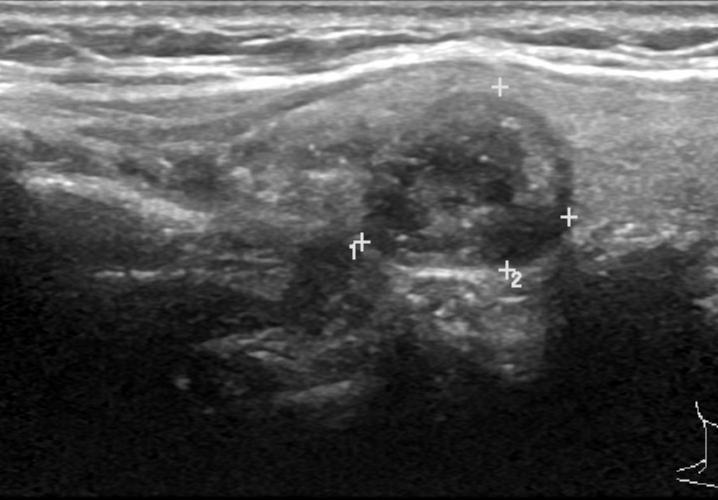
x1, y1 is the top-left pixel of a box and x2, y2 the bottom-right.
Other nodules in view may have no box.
B-mode ultrasound of the thyroid.
A thyroid nodule occupies (x1=360 y1=91 x2=575 y2=270). Biopsy showed it to be malignant.